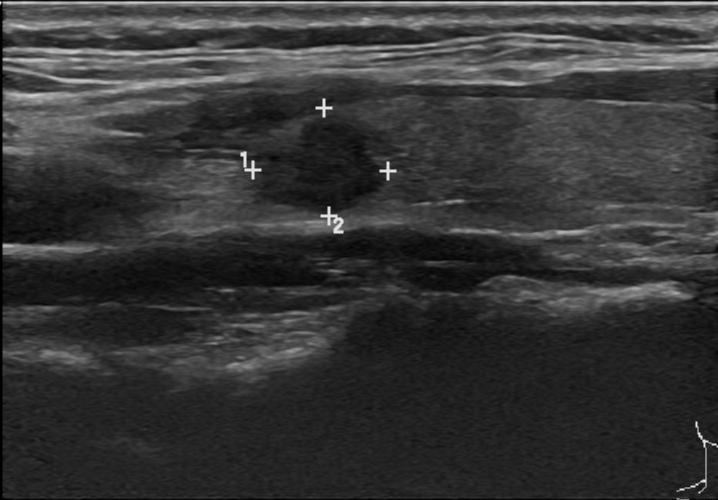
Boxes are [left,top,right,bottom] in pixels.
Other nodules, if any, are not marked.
Neck ultrasound showing the thyroid, grey scale.
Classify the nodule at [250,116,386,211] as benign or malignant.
Malignant.